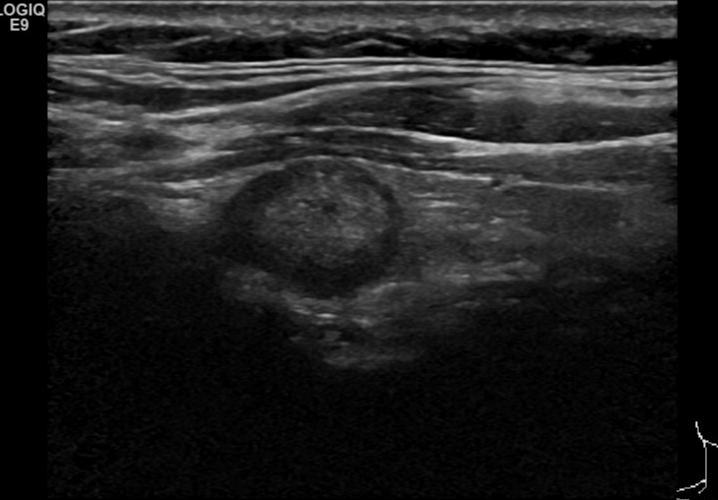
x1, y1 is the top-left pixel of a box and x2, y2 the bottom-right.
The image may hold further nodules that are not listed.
Still image from a thyroid ultrasound examination.
There is a thyroid nodule at (x1=224 y1=154 x2=409 y2=305). Its width is about a quarter of the image's. Biopsy confirmed a malignant nodule.